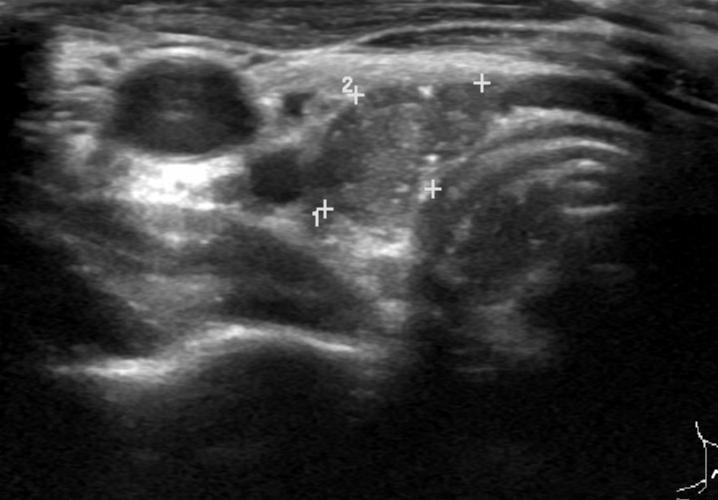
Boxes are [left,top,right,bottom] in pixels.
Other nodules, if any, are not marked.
This is a B-mode ultrasound image of the thyroid gland.
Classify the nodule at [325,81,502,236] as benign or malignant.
Malignant.